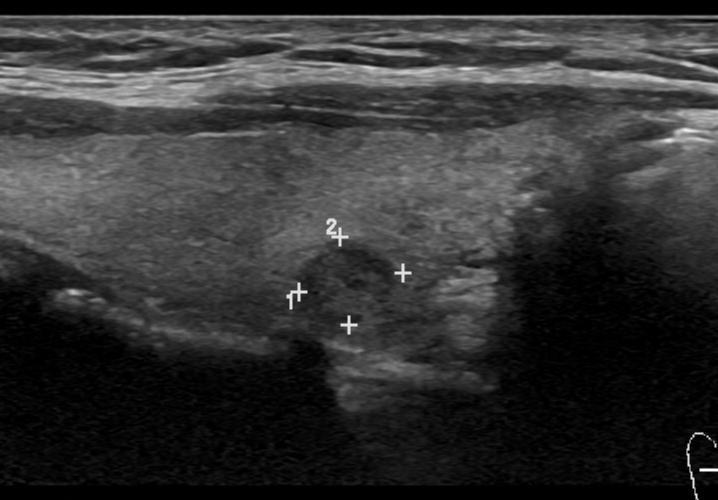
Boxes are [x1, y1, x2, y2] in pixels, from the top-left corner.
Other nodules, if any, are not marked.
B-mode thyroid ultrasound.
nodule box: [300, 238, 397, 321]
biopsy: malignant